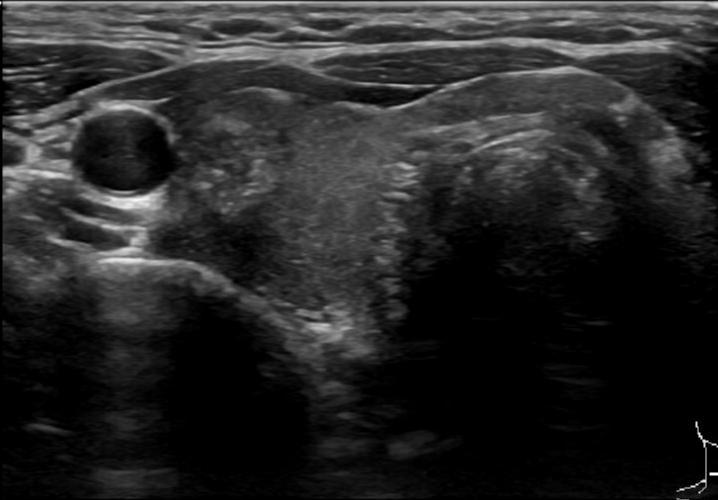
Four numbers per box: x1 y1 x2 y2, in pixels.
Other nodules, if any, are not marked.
This is a B-mode ultrasound image of the thyroid gland.
Ultrasound: A thyroid nodule occupies (175 93 299 218).
Biopsy: Malignant nodule.